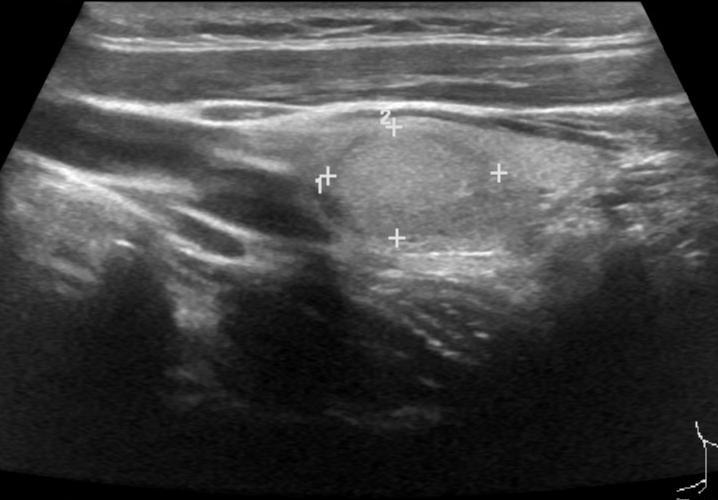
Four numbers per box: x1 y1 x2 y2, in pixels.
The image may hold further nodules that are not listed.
B-mode ultrasound of the thyroid.
A benign thyroid nodule, confirmed by biopsy, at (312 125 488 243).